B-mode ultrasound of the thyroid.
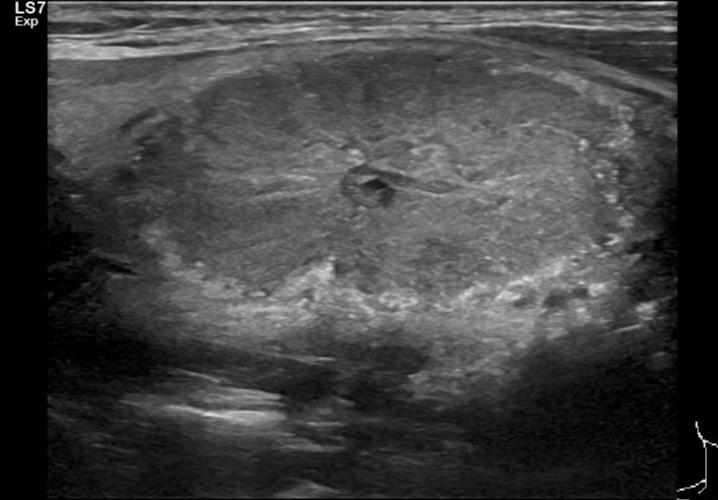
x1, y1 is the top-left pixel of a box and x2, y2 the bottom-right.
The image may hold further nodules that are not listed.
The nodule is at (x1=114 y1=54 x2=643 y2=331). Its width is about three quarters of the image's. Biopsy result: malignant.